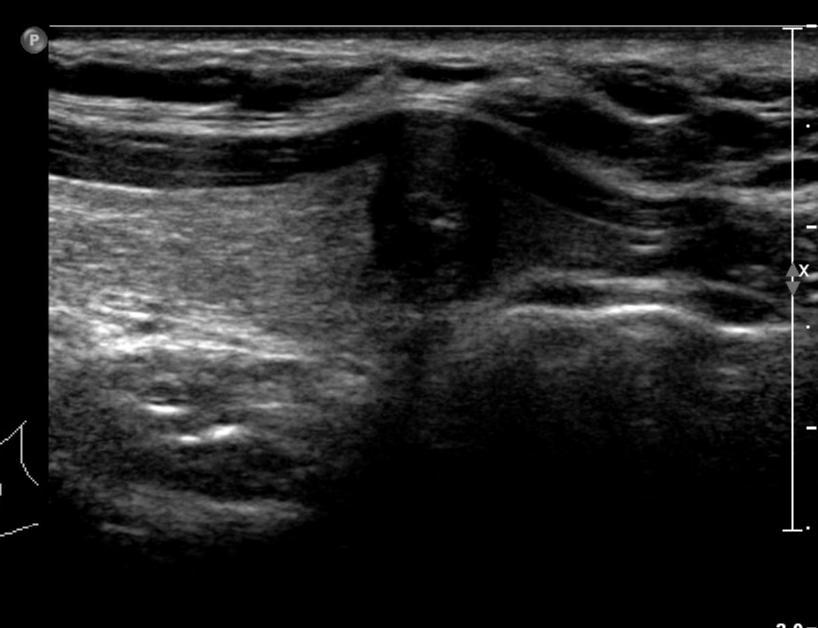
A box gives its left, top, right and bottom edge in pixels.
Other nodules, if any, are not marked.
Neck ultrasound showing the thyroid, grey scale.
A malignant thyroid nodule, confirmed by biopsy, at [336, 150, 561, 323]. It spans about a quarter of the image width.